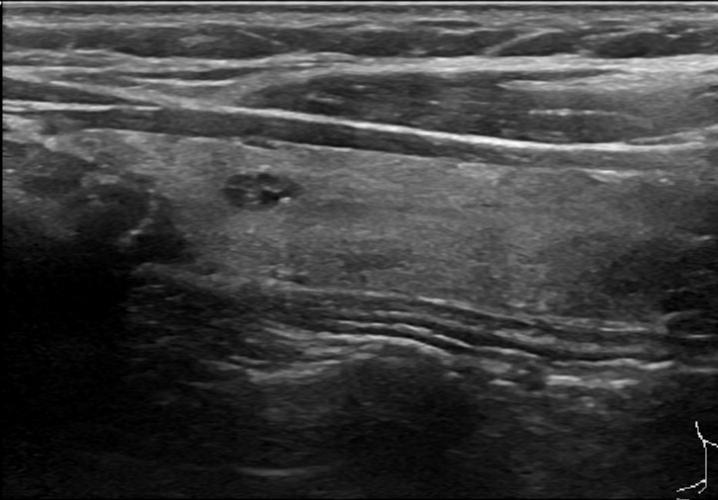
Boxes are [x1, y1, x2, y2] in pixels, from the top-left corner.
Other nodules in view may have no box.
Grey-scale thyroid ultrasound image.
A thyroid nodule occupies [217, 163, 299, 214]. It spans about an eighth of the image width. It was benign on biopsy.